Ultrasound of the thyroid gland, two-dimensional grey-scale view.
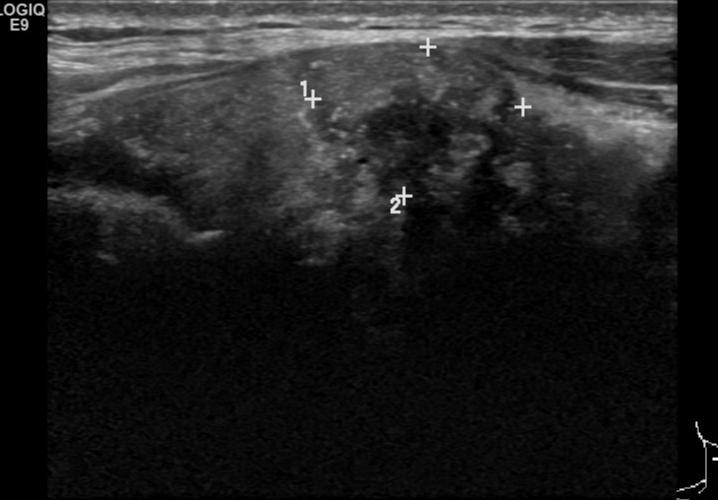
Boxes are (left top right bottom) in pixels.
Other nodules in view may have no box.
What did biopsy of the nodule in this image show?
Biopsy showed a malignant nodule.
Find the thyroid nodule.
The nodule is at (316 54 522 194).